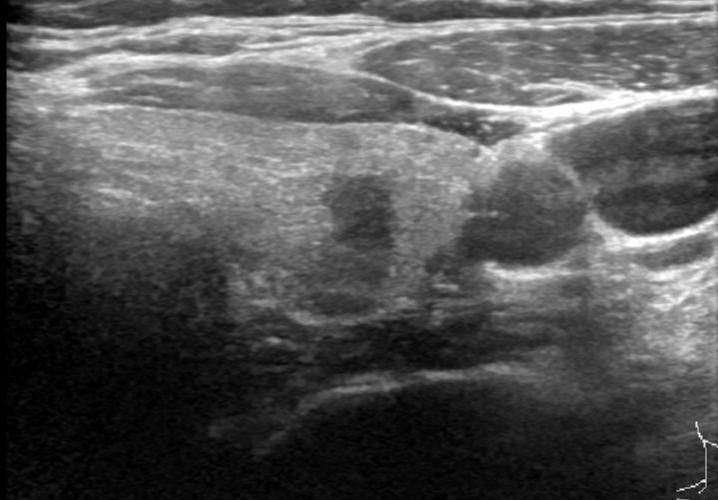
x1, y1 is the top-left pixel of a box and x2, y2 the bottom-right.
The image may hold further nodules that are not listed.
B-mode ultrasound of the thyroid.
Finding: A thyroid nodule occupies (x1=330 y1=165 x2=404 y2=276). Its width is about a tenth of the image's.
Outcome: Malignant nodule.